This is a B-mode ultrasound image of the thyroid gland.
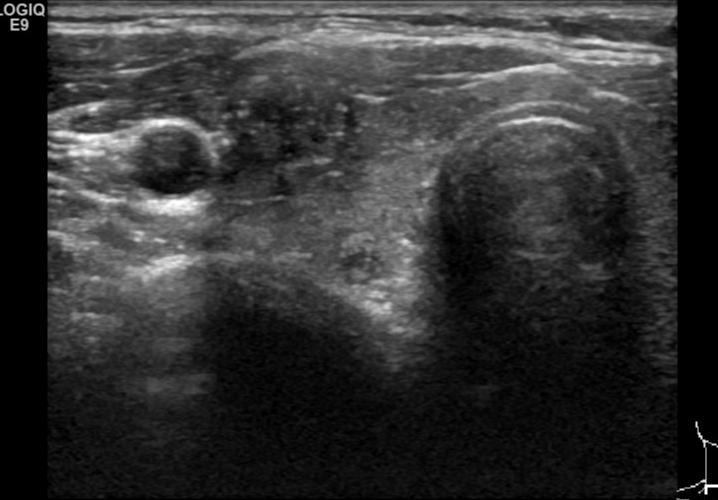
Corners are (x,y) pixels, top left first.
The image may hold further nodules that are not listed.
The nodule is at (204,73) to (362,195). Biopsy confirmed a malignant nodule.